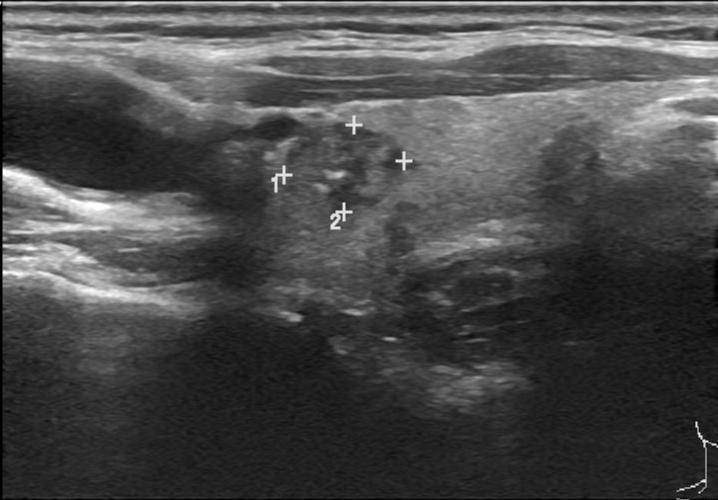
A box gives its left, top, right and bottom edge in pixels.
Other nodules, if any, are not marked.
B-mode thyroid ultrasound.
Thyroid nodule at [283, 126, 404, 206]. Biopsy confirmed a malignant nodule.